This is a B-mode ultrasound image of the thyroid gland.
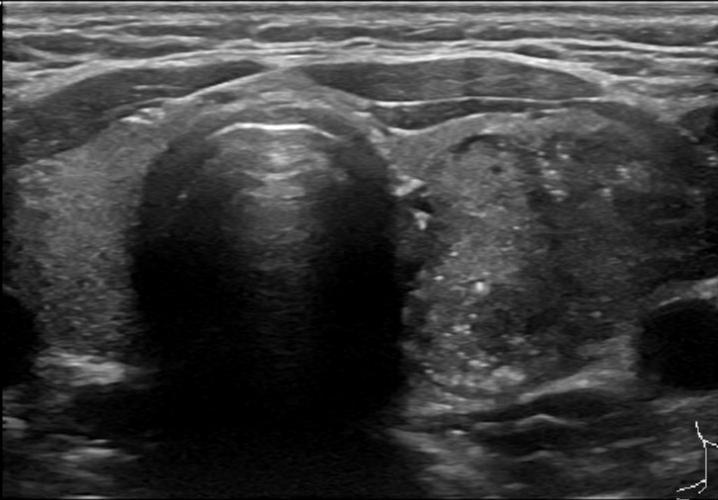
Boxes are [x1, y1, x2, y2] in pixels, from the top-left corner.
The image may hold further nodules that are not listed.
FINDINGS
Thyroid nodule at [404, 121, 673, 399].
BIOPSY
Malignant.